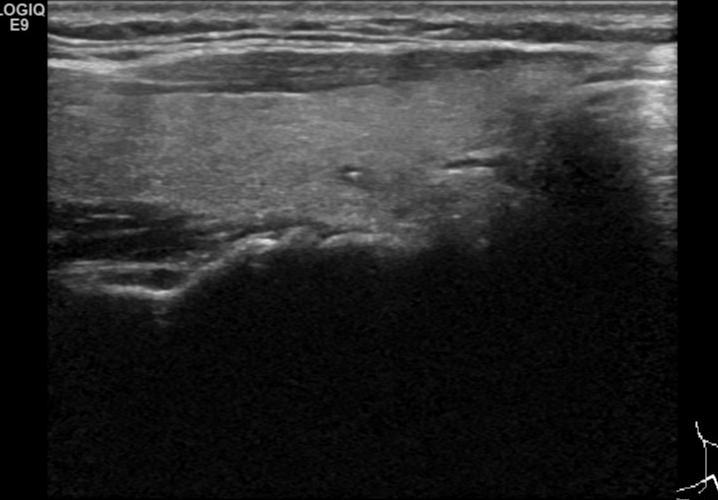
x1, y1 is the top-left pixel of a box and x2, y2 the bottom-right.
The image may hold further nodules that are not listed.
Neck ultrasound showing the thyroid, grey scale.
A thyroid nodule is seen at (x1=333 y1=158 x2=386 y2=196). It spans less than a tenth of the image width. The biopsy-confirmed diagnosis is benign.